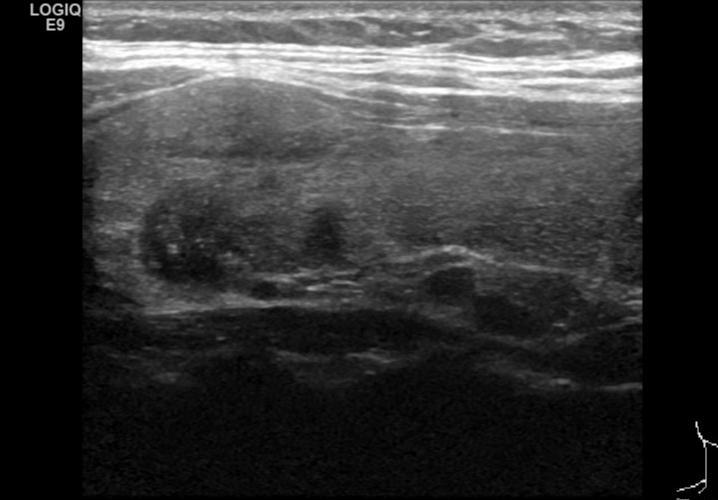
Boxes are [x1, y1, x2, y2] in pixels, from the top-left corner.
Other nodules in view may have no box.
B-mode ultrasound of the thyroid.
{"nodules": [{"box": [124, 175, 252, 302]}], "biopsy": "malignant"}